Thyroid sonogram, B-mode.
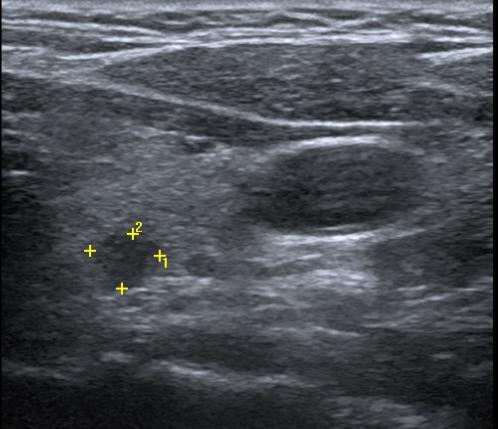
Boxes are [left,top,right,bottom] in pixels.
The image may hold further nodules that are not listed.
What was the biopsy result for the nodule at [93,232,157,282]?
Malignant on biopsy.